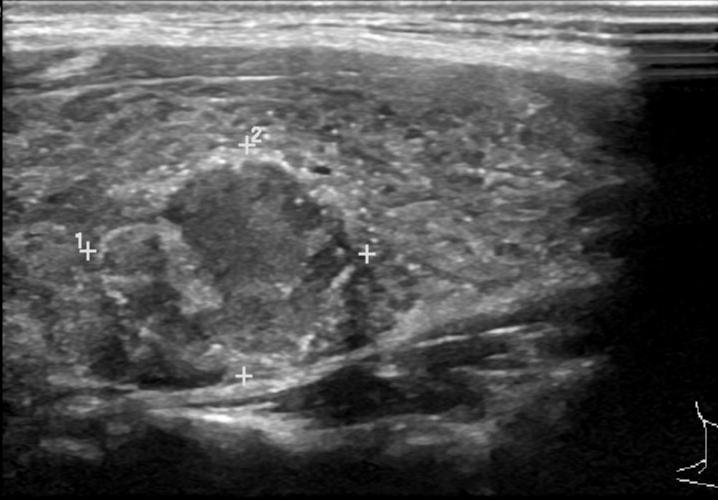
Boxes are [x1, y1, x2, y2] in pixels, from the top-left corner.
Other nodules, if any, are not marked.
B-mode ultrasound of the thyroid.
The nodule is at [91, 150, 361, 367]. The biopsy-confirmed diagnosis is malignant.